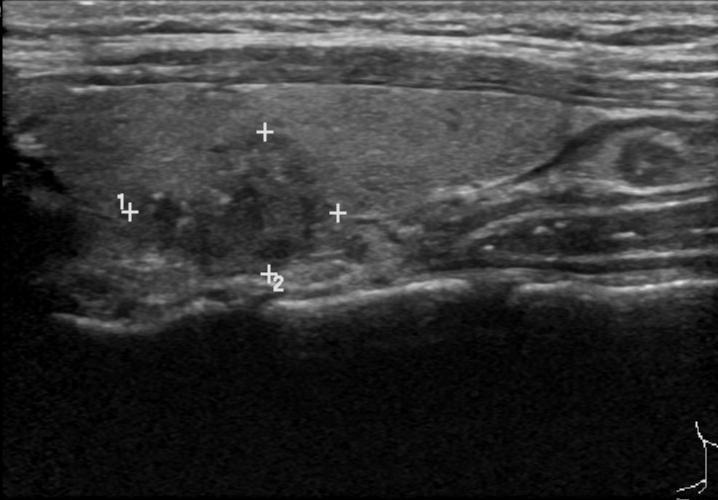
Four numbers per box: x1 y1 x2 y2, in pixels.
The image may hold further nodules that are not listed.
Still image from a thyroid ultrasound examination.
At (135 126 330 281) there is a thyroid nodule that proved malignant on biopsy.